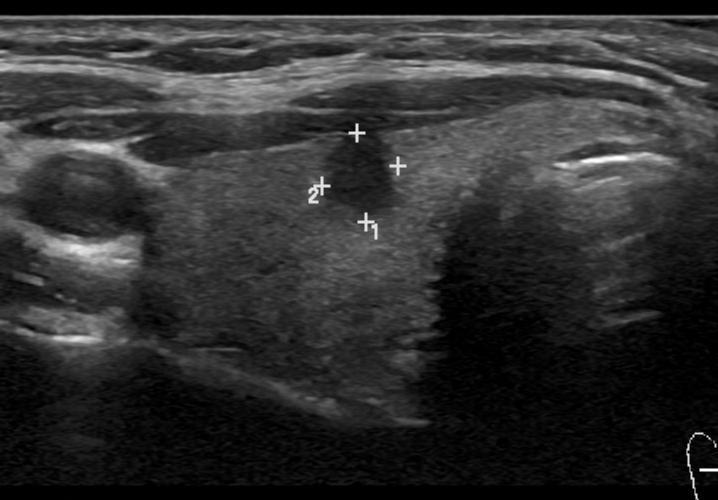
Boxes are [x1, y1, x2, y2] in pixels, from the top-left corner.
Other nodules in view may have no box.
B-mode ultrasound of the thyroid.
Finding: There is a thyroid nodule at [328, 131, 392, 216].
Outcome: Malignant nodule.